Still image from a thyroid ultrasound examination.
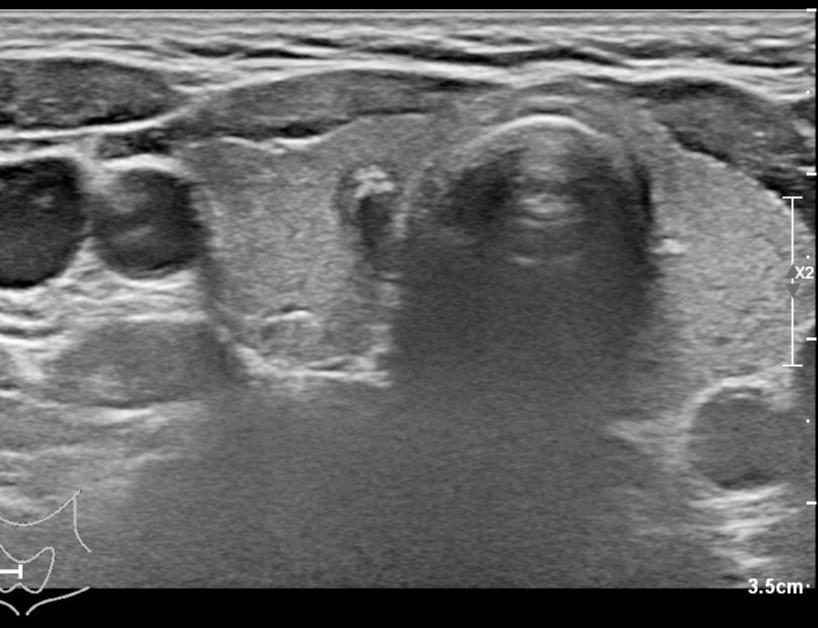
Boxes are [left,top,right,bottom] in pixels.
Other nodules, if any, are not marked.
FINDINGS
A thyroid nodule is seen at [331,152,407,237].
BIOPSY
Malignant nodule.